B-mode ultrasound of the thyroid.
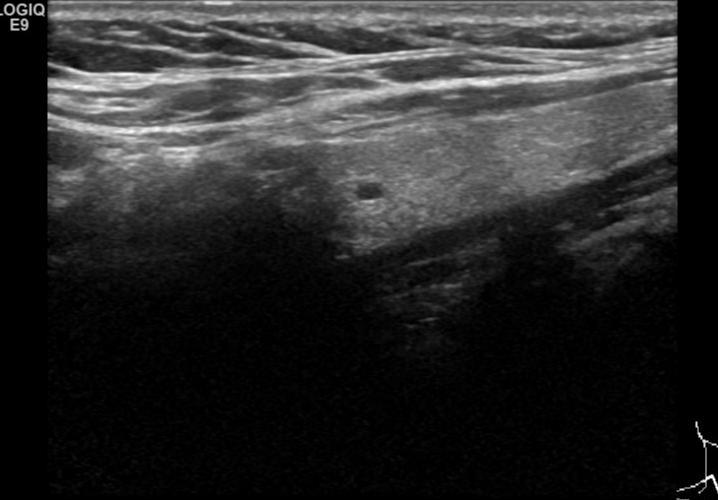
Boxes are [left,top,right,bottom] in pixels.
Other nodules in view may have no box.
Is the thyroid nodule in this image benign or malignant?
Biopsy showed a benign nodule.
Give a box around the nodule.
At [338,175,387,209].